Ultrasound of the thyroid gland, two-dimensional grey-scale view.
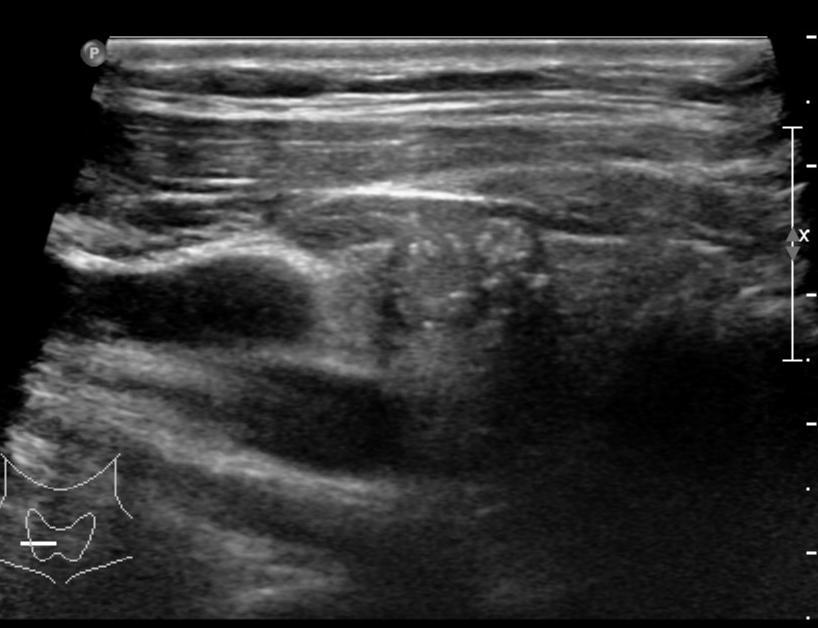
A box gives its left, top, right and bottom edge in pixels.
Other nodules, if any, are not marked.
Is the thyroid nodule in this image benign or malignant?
It was malignant on biopsy.
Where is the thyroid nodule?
[365, 211, 554, 336]